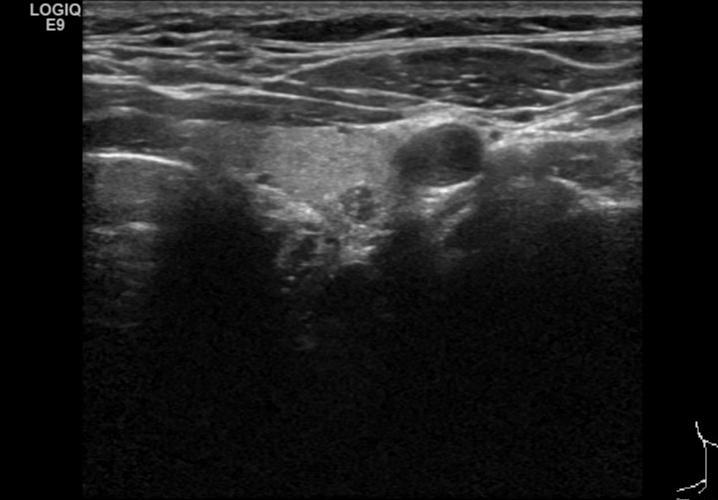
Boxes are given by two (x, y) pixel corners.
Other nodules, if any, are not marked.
Grey-scale thyroid ultrasound image.
The nodule is at (329, 177)-(381, 235). Its width is under a tenth of the image's. Malignant on biopsy.